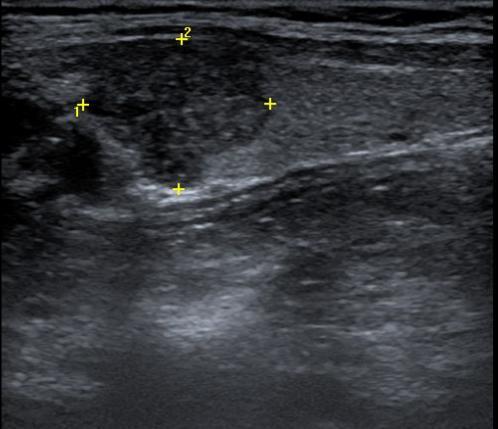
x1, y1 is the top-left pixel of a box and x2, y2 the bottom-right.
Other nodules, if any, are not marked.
Still image from a thyroid ultrasound examination.
The nodule is at (x1=87 y1=41 x2=270 y2=184). Biopsy confirmed a malignant nodule.